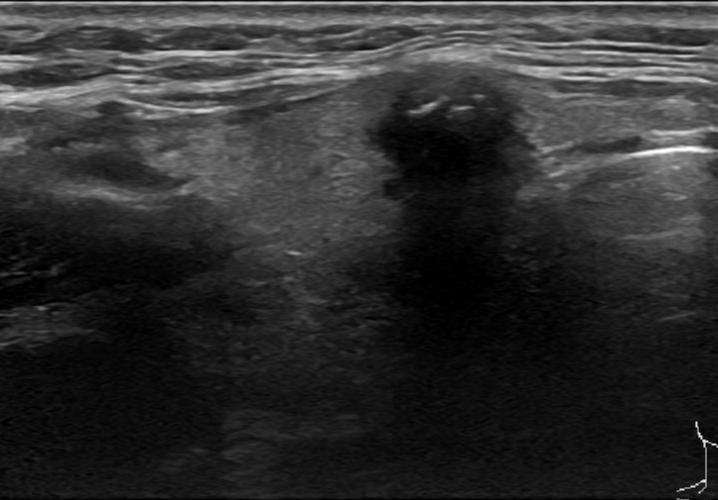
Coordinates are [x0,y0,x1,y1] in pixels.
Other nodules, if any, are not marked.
B-mode thyroid ultrasound.
FINDINGS
Thyroid nodule at [369,71,529,167].
BIOPSY
Malignant nodule.